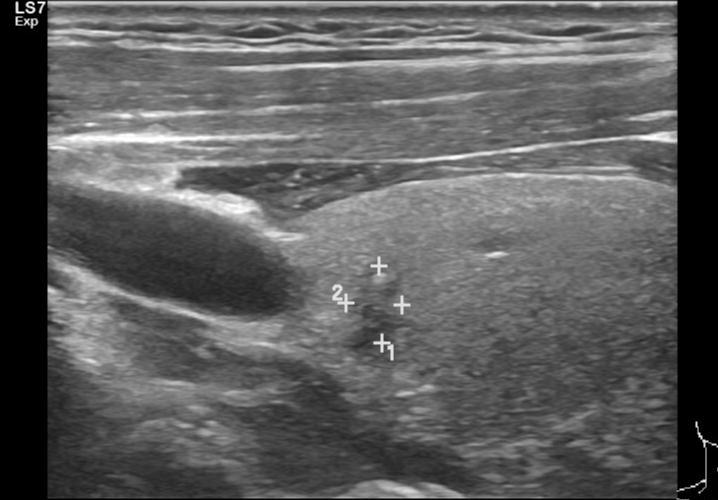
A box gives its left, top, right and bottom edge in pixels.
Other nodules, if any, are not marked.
Ultrasound of the thyroid gland, two-dimensional grey-scale view.
At [356, 271, 393, 345] there is a thyroid nodule that proved malignant on biopsy.